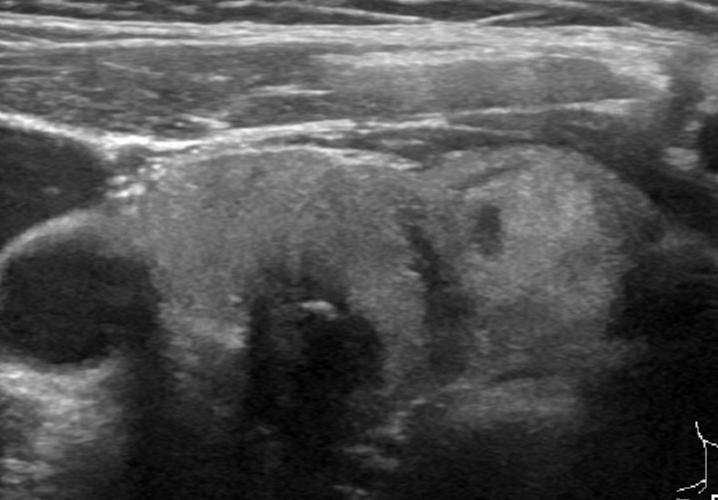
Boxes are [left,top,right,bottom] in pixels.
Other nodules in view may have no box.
Grey-scale thyroid ultrasound image.
The nodule is at [218,275,396,447]. Biopsy showed it to be malignant.